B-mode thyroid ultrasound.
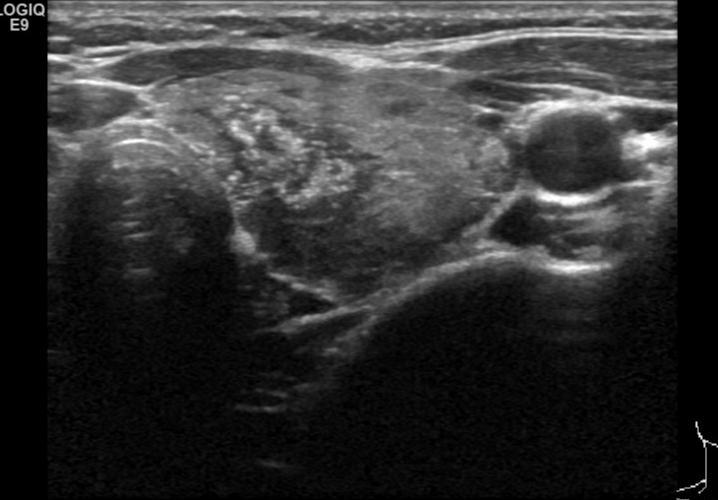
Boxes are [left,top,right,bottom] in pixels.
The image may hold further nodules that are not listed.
At [199,95,367,234] there is a thyroid nodule that proved malignant on biopsy.